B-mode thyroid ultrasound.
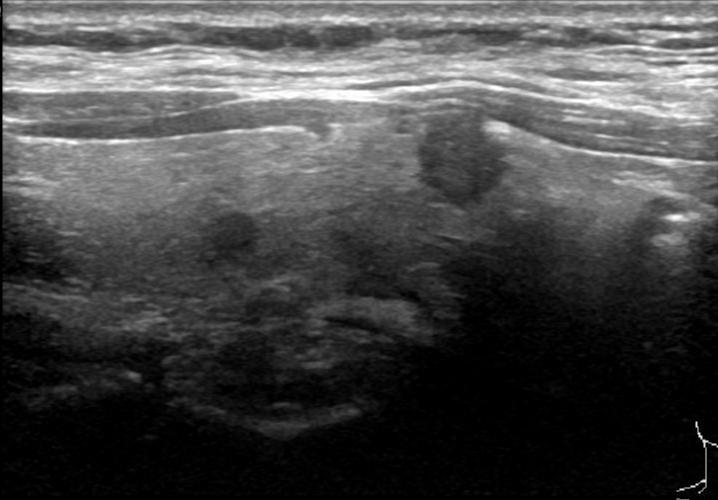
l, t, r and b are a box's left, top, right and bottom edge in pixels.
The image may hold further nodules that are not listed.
nodule box: (l=408, t=106, r=505, b=210)
biopsy: malignant